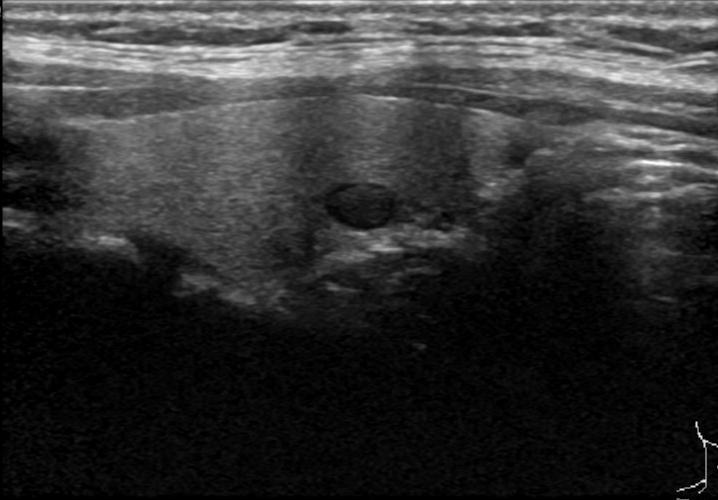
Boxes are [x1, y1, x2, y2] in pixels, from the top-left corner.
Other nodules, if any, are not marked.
Still image from a thyroid ultrasound examination.
{"nodules": [{"box": [313, 170, 410, 246]}], "biopsy": "malignant"}